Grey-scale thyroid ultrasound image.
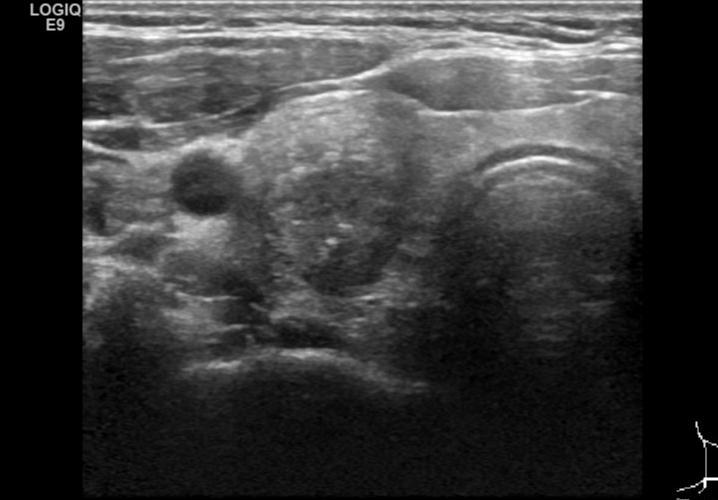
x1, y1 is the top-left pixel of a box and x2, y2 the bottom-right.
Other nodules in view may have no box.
A nodule lies at (x1=255 y1=142 x2=423 y2=312). Biopsy confirmed a malignant nodule.